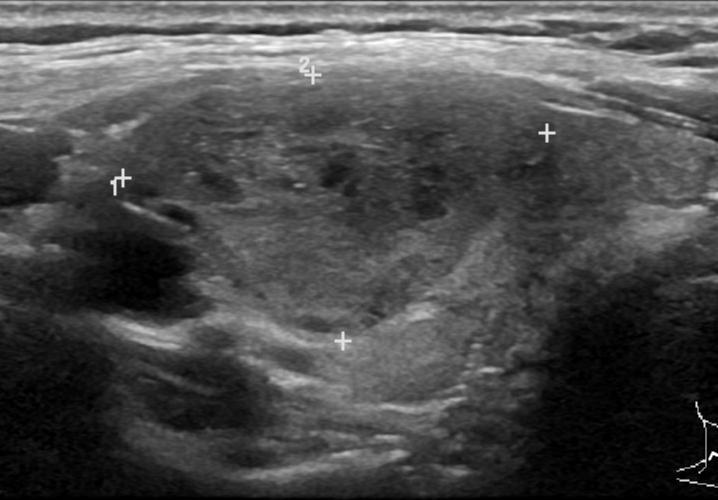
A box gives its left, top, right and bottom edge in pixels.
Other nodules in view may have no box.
Neck ultrasound showing the thyroid, grey scale.
Ultrasound: Thyroid nodule at [127, 79, 542, 339]. Its width is about three fifths of the image's.
Biopsy: Benign nodule.